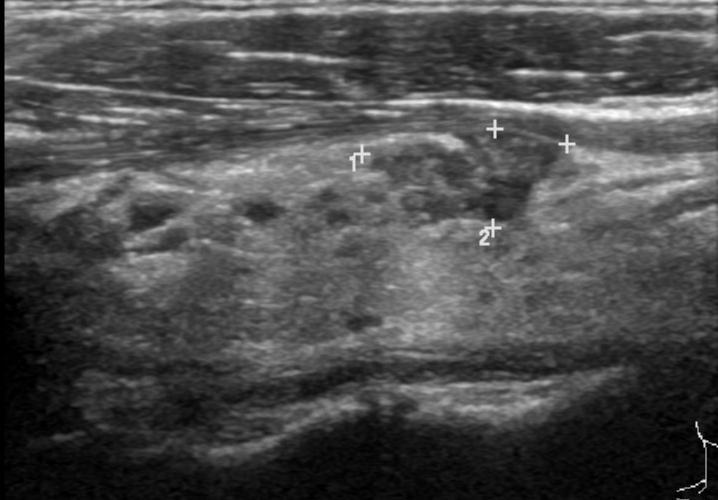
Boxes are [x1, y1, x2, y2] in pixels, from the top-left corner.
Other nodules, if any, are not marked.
Thyroid sonogram, B-mode.
Ultrasound: A nodule lies at [372, 131, 567, 231]. Its width is about a quarter of the image's.
Biopsy: Malignant nodule.